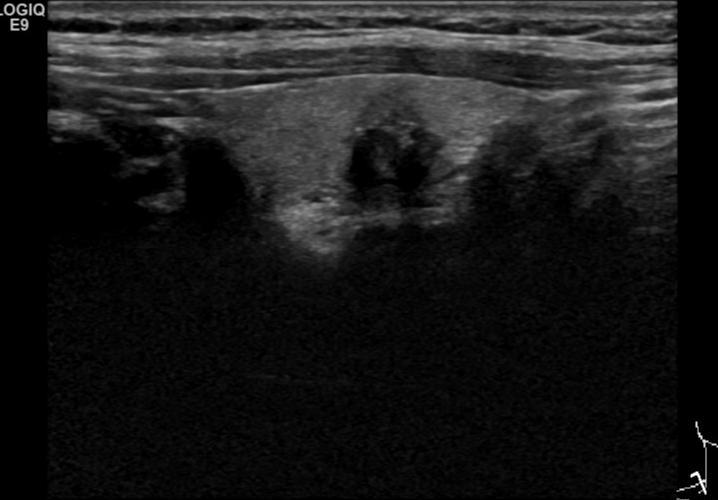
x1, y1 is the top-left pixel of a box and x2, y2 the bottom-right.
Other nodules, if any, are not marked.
Thyroid sonogram, B-mode.
A nodule lies at (x1=332 y1=110 x2=446 y2=220). It spans about a sixth of the image width. Biopsy confirmed a malignant nodule.